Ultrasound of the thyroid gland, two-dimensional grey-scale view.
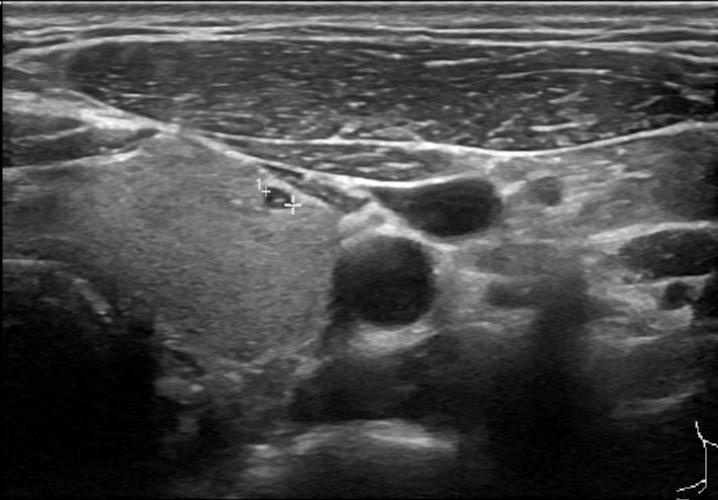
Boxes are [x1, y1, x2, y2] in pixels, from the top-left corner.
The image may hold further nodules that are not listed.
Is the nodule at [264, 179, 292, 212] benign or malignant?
Benign.